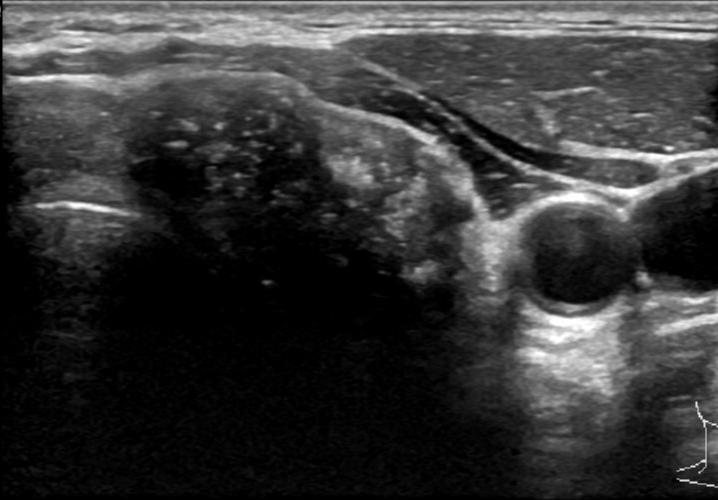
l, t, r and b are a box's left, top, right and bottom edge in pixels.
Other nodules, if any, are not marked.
Neck ultrasound showing the thyroid, grey scale.
Malignant nodule (biopsy-confirmed): (l=110, t=75, r=457, b=301). It spans about half of the image width.